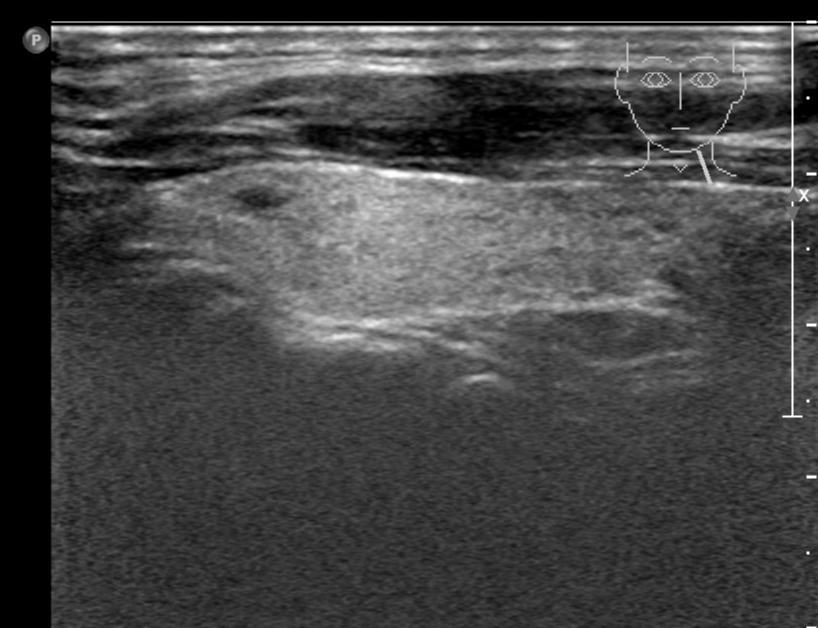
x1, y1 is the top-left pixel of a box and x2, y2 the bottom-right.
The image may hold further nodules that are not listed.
Ultrasound of the thyroid gland, two-dimensional grey-scale view.
There is a thyroid nodule at (x1=225 y1=180 x2=300 y2=213). Biopsy showed it to be benign.